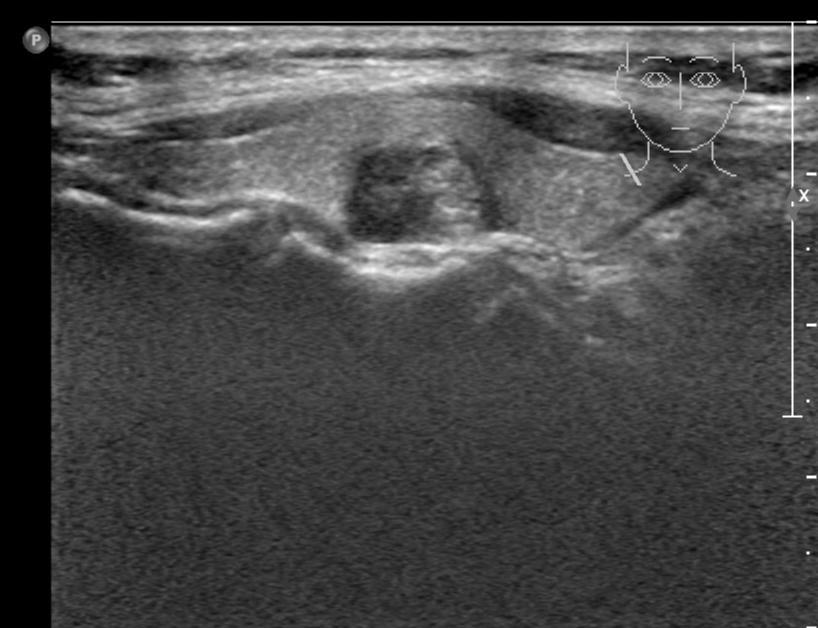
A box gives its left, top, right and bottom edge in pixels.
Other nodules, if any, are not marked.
Ultrasound of the thyroid gland, two-dimensional grey-scale view.
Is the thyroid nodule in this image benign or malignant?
Malignant on biopsy.
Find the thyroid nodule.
The nodule is at [338, 126, 514, 262].